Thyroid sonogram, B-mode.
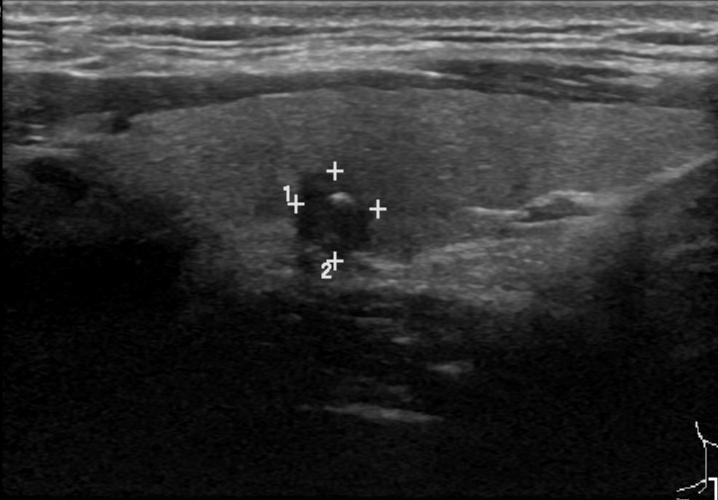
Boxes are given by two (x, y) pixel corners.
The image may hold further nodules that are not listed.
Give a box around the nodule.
(297, 175)-(365, 256)
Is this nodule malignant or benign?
It was malignant on biopsy.